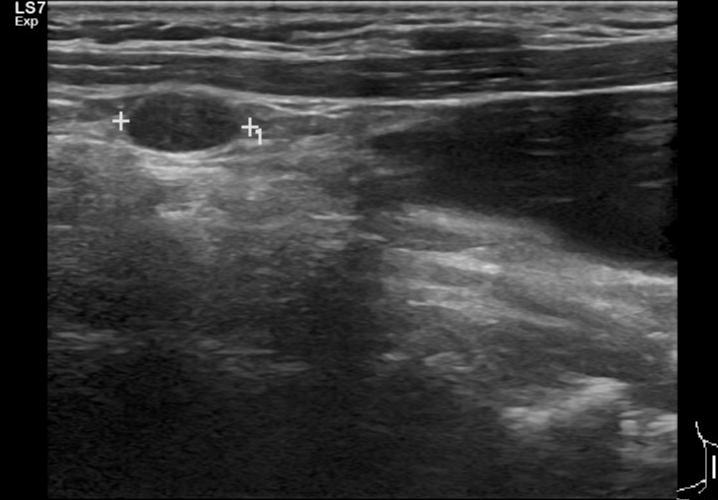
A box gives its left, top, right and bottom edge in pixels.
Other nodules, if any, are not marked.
B-mode ultrasound of the thyroid.
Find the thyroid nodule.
The nodule is at [121, 85, 241, 154].
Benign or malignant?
Benign.